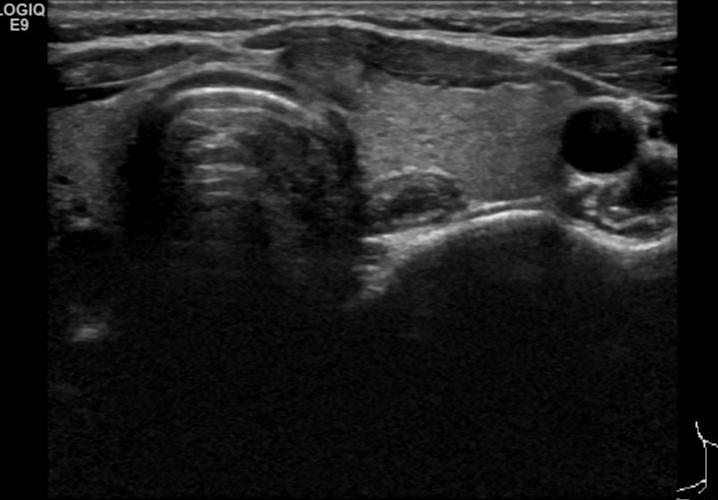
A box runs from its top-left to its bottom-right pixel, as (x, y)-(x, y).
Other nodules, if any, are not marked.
This is a B-mode ultrasound image of the thyroid gland.
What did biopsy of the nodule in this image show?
Biopsy showed a benign nodule.
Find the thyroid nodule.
At (266, 30)-(393, 122).